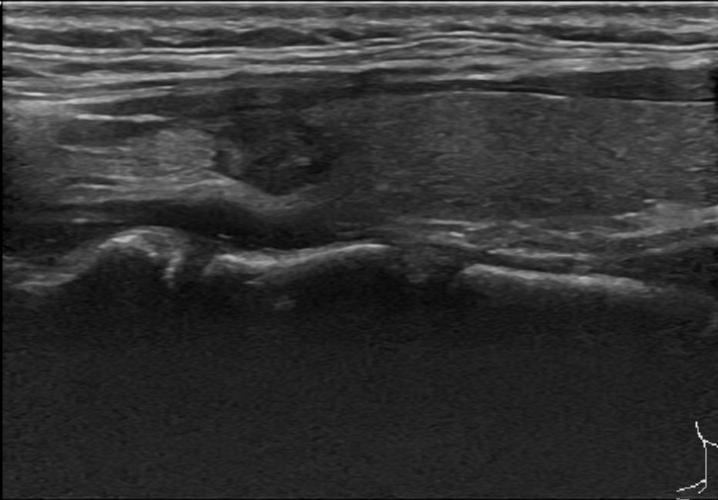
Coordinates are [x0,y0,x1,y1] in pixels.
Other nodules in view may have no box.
Still image from a thyroid ultrasound examination.
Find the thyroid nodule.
At [198,105,343,201].
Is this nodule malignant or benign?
It was malignant on biopsy.